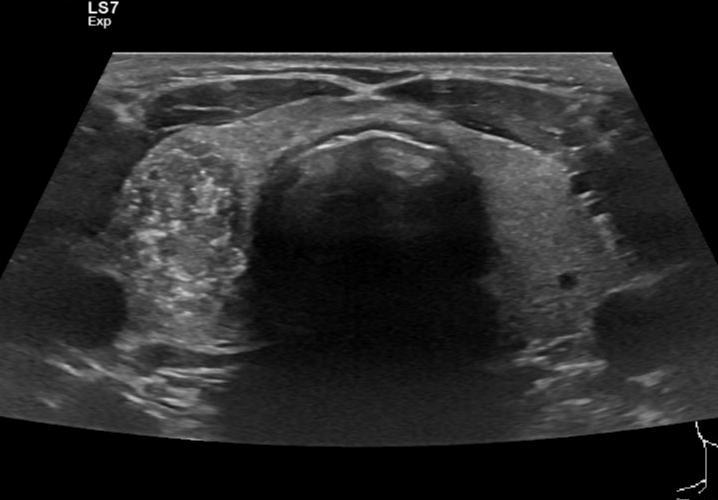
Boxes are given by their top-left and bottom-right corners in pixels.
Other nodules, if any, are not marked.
B-mode ultrasound of the thyroid.
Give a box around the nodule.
At (115,135) to (252,308).
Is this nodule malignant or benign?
Biopsy showed a malignant nodule.